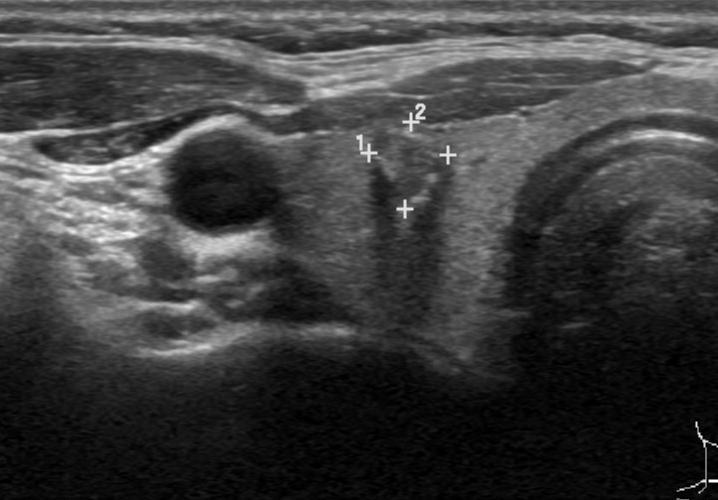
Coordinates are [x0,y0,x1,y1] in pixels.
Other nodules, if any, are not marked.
B-mode ultrasound of the thyroid.
Ultrasound: There is a thyroid nodule at [374,123,444,202].
Biopsy: Malignant.